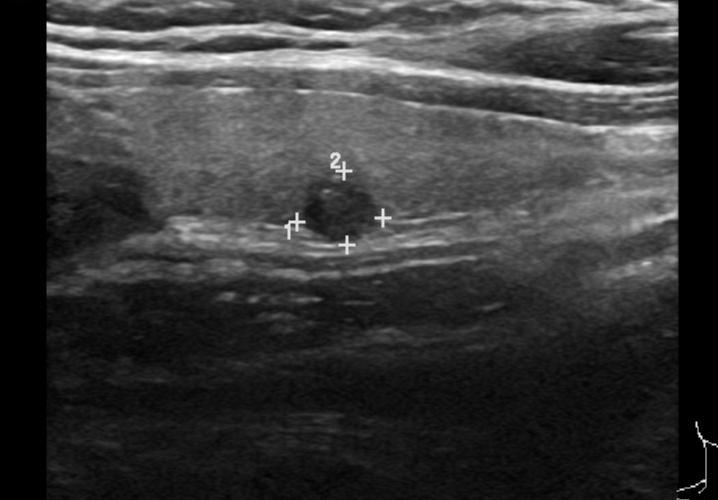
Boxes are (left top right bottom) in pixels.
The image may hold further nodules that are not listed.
Neck ultrasound showing the thyroid, grey scale.
FINDINGS
A thyroid nodule is seen at (301 167 377 243).
BIOPSY
Malignant nodule.